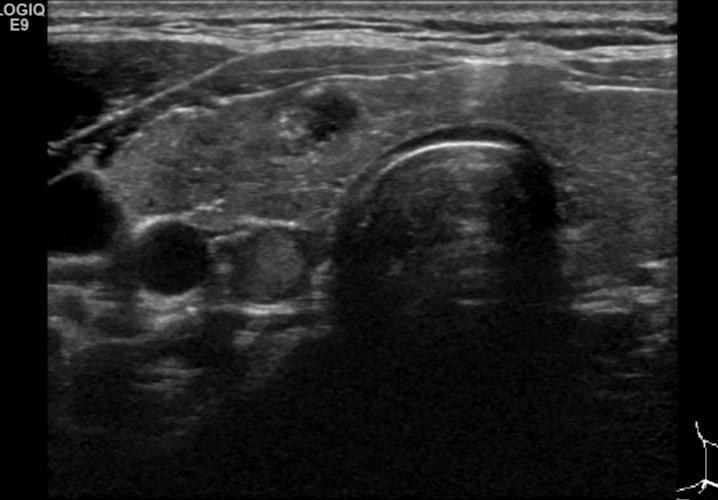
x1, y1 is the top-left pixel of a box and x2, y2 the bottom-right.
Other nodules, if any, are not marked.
This is a B-mode ultrasound image of the thyroid gland.
Findings: A thyroid nodule is seen at (x1=256 y1=74 x2=373 y2=160).
Pathology: Malignant nodule.